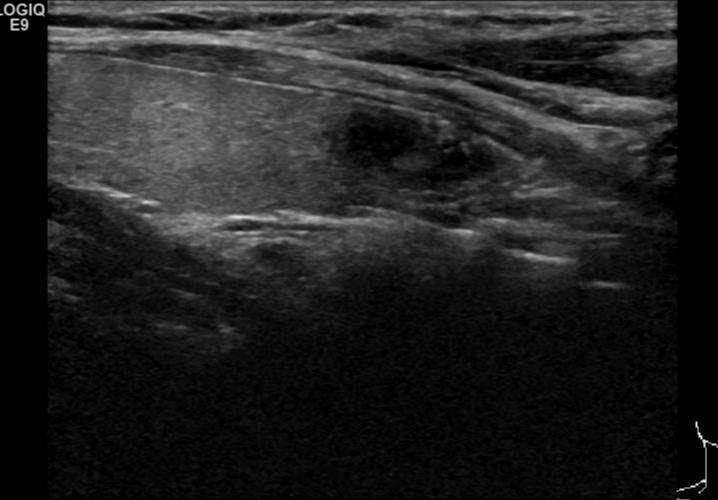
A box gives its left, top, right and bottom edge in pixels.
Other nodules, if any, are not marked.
Thyroid sonogram, B-mode.
{"nodules": [{"box": [313, 86, 528, 220]}], "biopsy": "benign"}